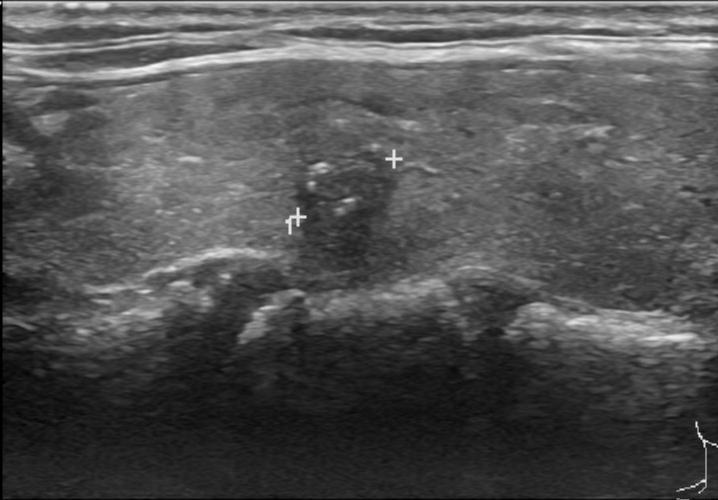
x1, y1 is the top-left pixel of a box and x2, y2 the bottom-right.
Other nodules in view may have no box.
Still image from a thyroid ultrasound examination.
Malignant nodule (biopsy-confirmed): (x1=297 y1=146 x2=388 y2=266).